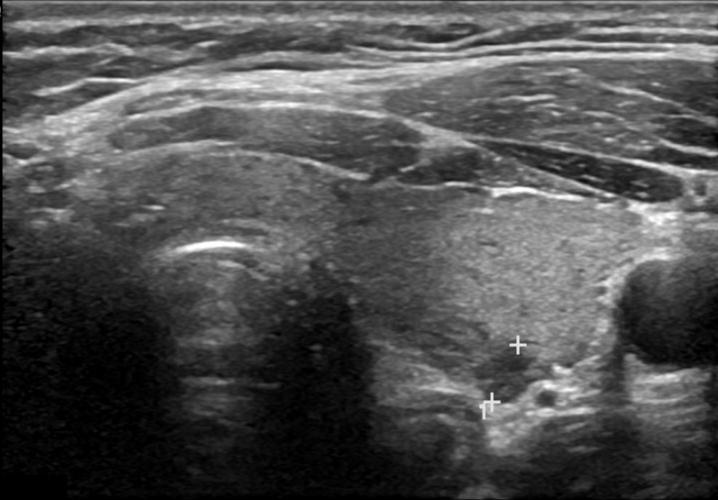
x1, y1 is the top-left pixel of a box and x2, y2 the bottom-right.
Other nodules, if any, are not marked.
Ultrasound of the thyroid gland, two-dimensional grey-scale view.
Nodule: (x1=472 y1=343 x2=537 y2=404)
Biopsy result: malignant